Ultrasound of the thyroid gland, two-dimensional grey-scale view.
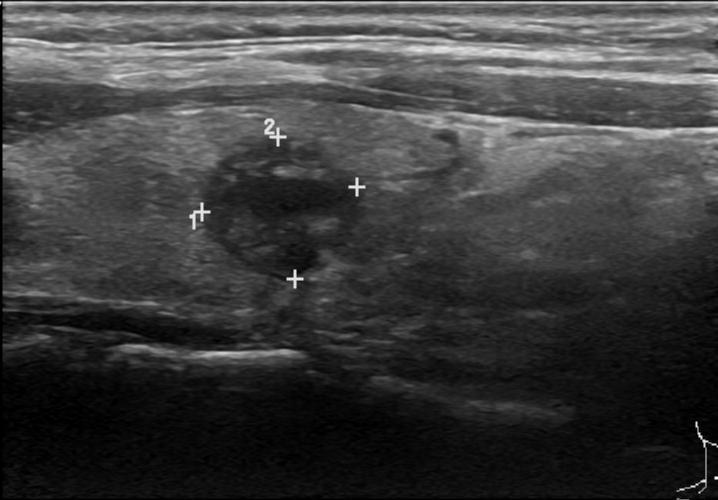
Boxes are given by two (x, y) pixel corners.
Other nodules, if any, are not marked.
A malignant thyroid nodule, confirmed by biopsy, at (201, 134)-(358, 270).